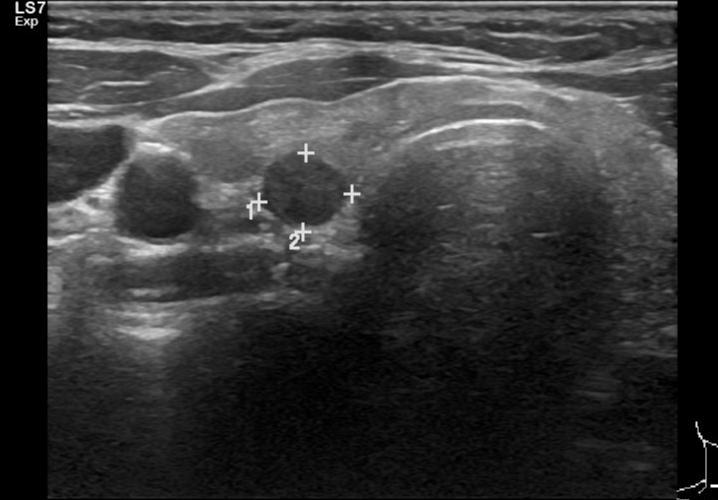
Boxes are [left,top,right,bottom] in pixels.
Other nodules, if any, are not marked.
Still image from a thyroid ultrasound examination.
At [260,152,349,232] there is a thyroid nodule that proved malignant on biopsy.